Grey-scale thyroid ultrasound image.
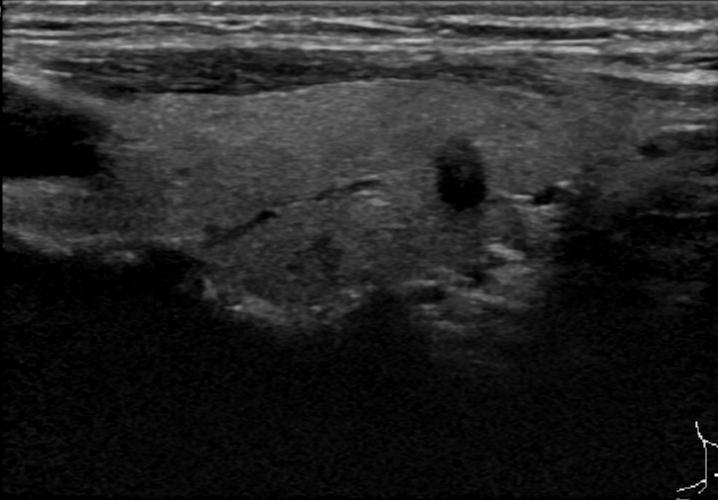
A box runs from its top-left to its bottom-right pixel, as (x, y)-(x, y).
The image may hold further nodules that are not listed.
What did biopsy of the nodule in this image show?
Malignant on biopsy.
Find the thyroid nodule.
(424, 125)-(493, 228)